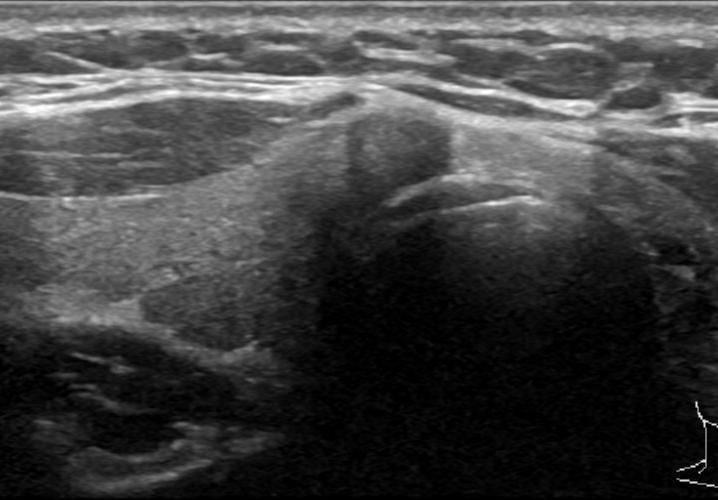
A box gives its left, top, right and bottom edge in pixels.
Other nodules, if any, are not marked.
Ultrasound of the thyroid gland, two-dimensional grey-scale view.
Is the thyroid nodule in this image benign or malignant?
It was malignant on biopsy.
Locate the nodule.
[339, 103, 458, 203]